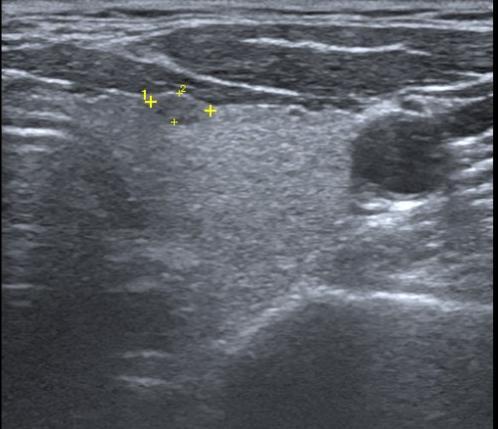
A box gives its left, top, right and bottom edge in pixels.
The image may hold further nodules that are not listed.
Neck ultrasound showing the thyroid, grey scale.
Thyroid nodule at [153, 91, 205, 120]. Benign on biopsy.